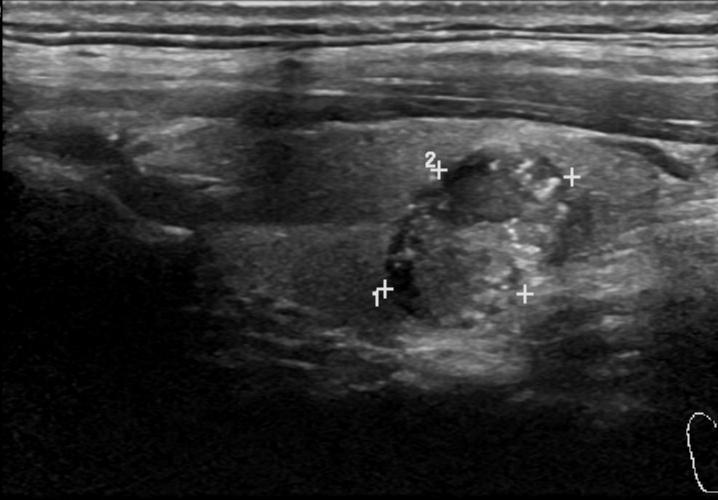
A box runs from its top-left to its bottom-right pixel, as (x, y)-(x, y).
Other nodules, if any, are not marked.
This is a B-mode ultrasound image of the thyroid gland.
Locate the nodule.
(382, 137)-(582, 331)
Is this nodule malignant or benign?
Biopsy showed a malignant nodule.